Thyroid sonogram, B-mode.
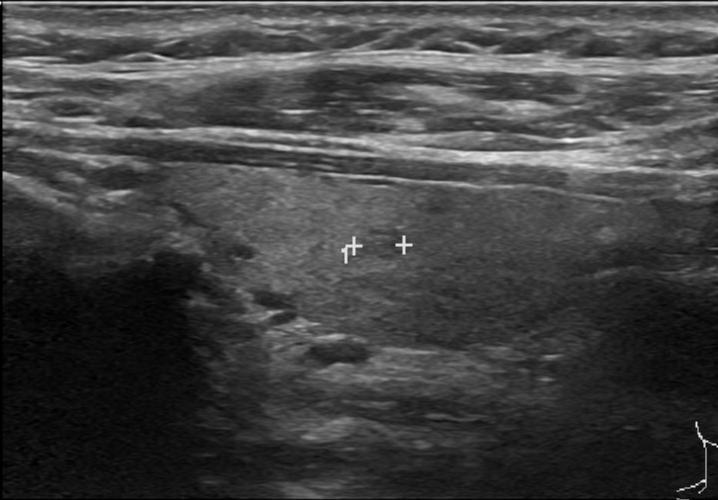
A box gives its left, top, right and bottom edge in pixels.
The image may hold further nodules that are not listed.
{"nodules": [{"box": [361, 218, 396, 268]}], "biopsy": "benign"}